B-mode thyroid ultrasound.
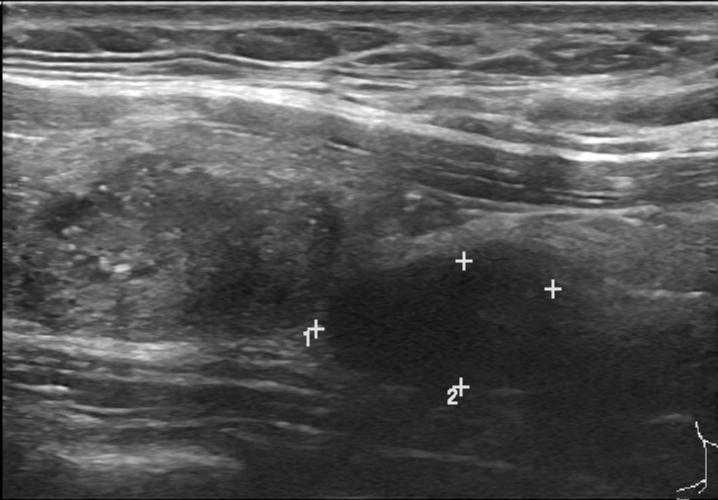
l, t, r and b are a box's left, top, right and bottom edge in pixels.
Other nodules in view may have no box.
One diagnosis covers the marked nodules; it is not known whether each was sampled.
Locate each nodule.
Two nodules, left to right: (l=28, t=142, r=344, b=312); (l=321, t=258, r=562, b=381).
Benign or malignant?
The diagnosis recorded for this image is malignant.